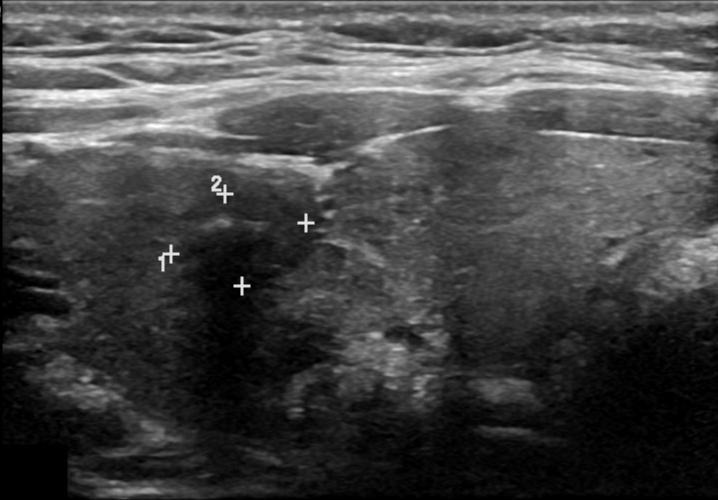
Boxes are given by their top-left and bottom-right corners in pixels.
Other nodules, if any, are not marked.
B-mode thyroid ultrasound.
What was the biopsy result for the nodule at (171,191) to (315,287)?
It was malignant on biopsy.